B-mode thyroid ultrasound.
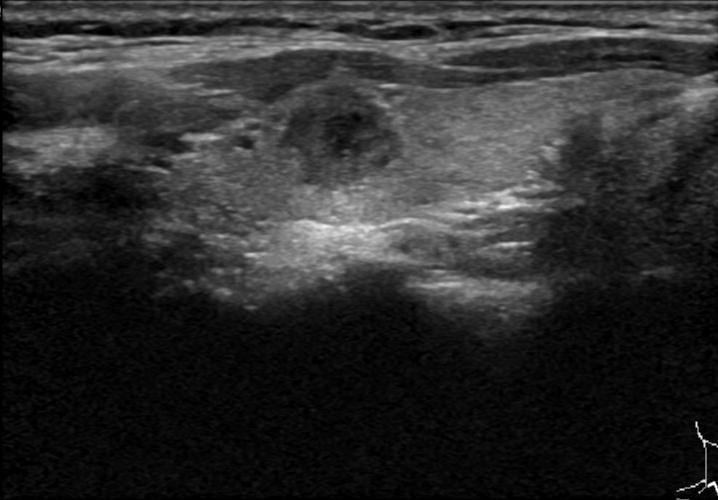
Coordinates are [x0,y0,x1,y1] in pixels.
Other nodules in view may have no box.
nodule box: [269,71,412,196]
biopsy: malignant